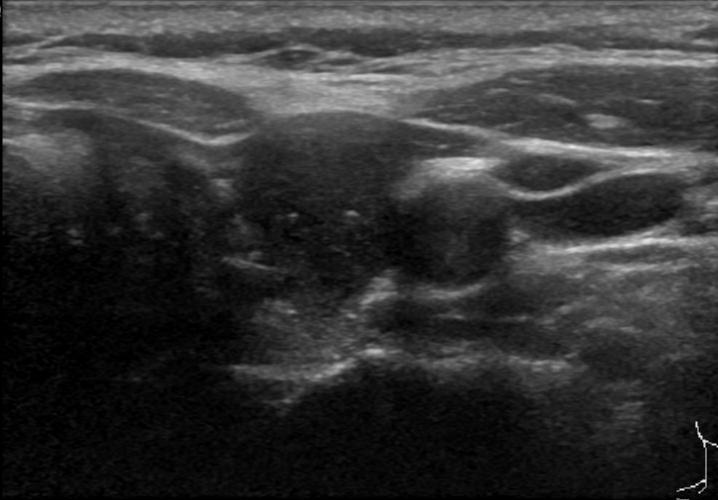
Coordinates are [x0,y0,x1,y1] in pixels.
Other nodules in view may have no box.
Thyroid sonogram, B-mode.
{"nodules": [{"box": [227,95,413,333]}], "biopsy": "malignant"}